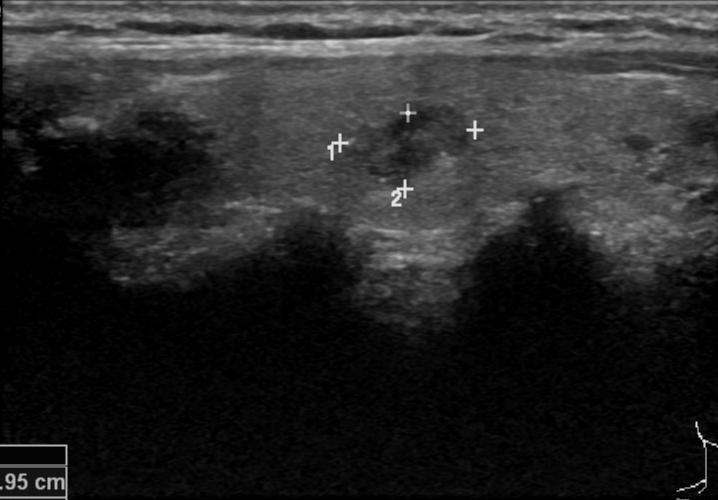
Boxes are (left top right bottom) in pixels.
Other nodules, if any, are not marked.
B-mode ultrasound of the thyroid.
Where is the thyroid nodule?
At (342 111 472 183).
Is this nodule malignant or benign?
Malignant on biopsy.